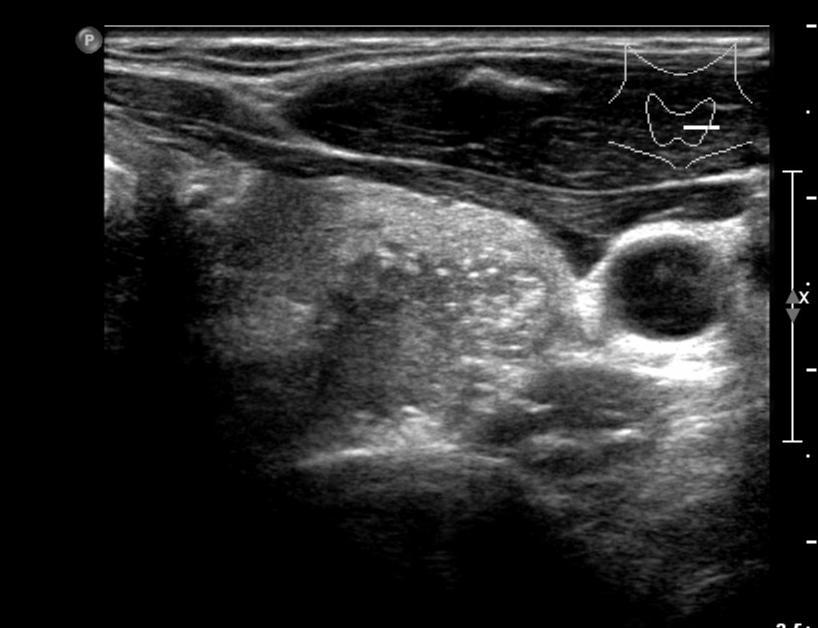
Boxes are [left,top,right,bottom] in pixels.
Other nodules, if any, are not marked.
B-mode ultrasound of the thyroid.
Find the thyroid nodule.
At [317,227,573,433].
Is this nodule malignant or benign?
It was malignant on biopsy.